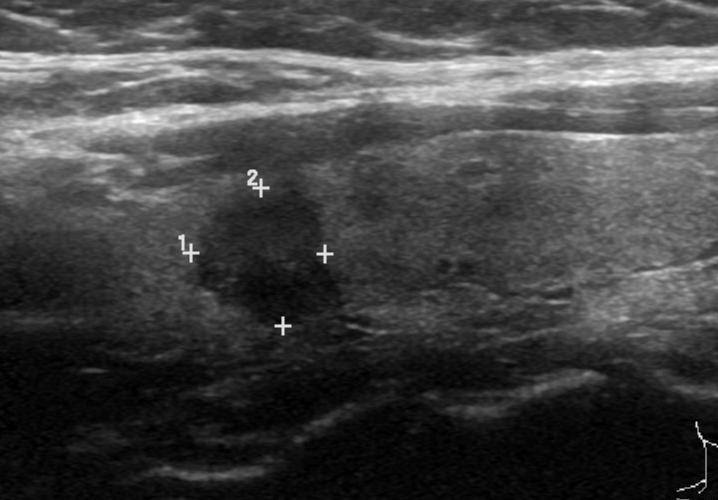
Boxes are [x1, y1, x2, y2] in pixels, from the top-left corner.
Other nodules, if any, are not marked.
This is a B-mode ultrasound image of the thyroid gland.
Ultrasound: A thyroid nodule occupies [195, 179, 334, 325].
Biopsy: Malignant nodule.